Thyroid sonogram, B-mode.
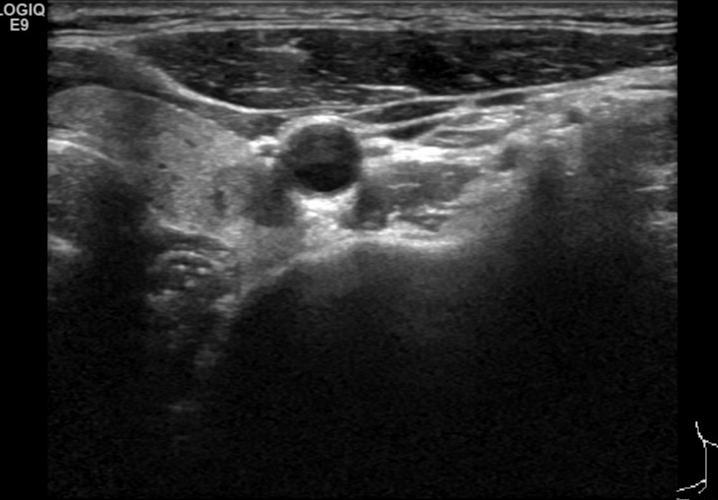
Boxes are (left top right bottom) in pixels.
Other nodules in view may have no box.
The nodule is at (200 154 304 238). It spans about an eighth of the image width. Biopsy result: malignant.